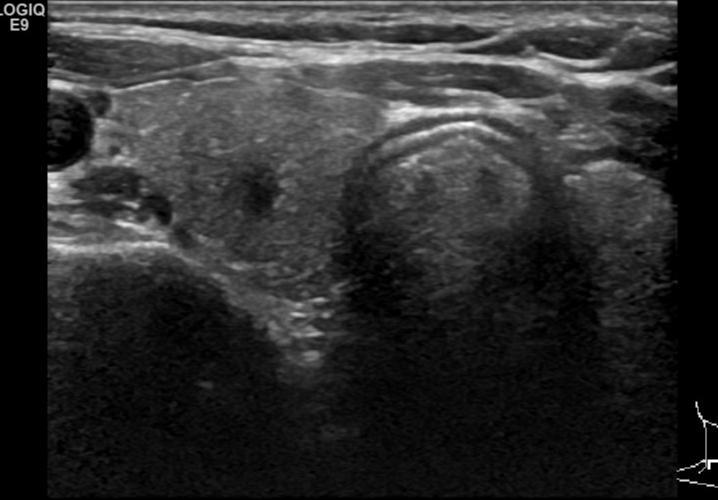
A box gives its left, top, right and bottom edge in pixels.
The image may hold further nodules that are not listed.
B-mode thyroid ultrasound.
FINDINGS
The nodule is at [228, 152, 292, 229].
BIOPSY
Malignant nodule.